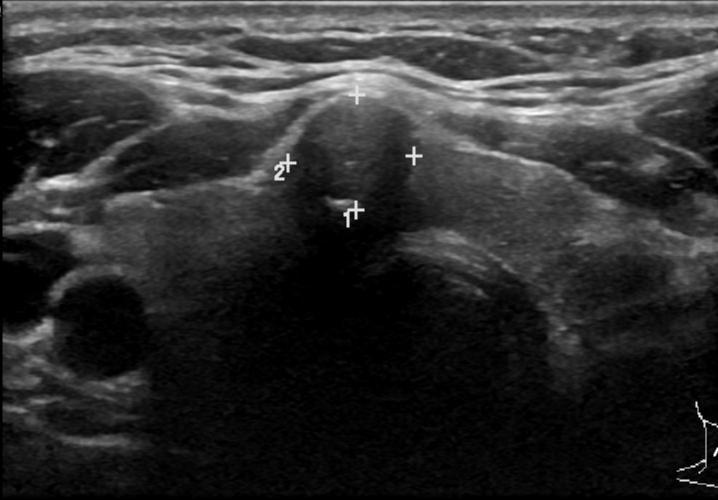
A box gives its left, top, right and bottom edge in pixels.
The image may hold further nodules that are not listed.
Neck ultrasound showing the thyroid, grey scale.
{"nodules": [{"box": [287, 92, 406, 207]}], "biopsy": "malignant"}